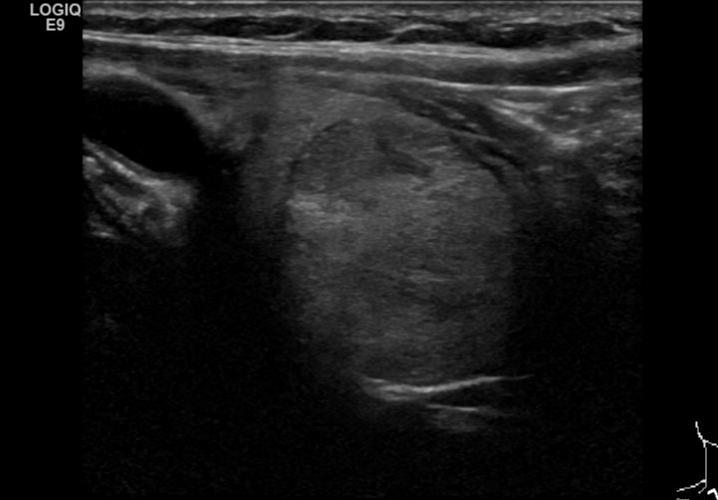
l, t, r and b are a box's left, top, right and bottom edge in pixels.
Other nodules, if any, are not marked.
Ultrasound of the thyroid gland, two-dimensional grey-scale view.
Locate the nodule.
At (l=265, t=91, r=559, b=393).
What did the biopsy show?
It was benign on biopsy.